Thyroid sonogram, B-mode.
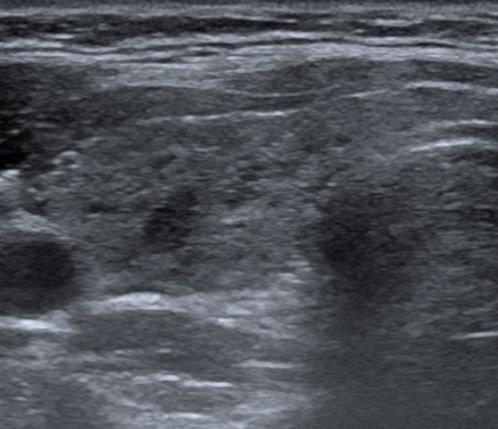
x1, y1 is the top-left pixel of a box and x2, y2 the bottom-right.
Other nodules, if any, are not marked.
At (x1=140 y1=178 x2=204 y2=267) there is a thyroid nodule that proved malignant on biopsy.